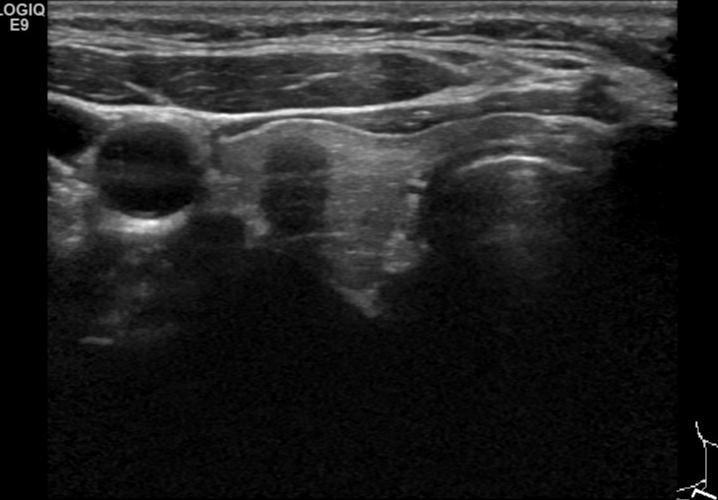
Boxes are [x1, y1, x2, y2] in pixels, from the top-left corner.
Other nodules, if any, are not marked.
B-mode thyroid ultrasound.
{"nodules": [{"box": [247, 125, 338, 244]}], "biopsy": "malignant"}